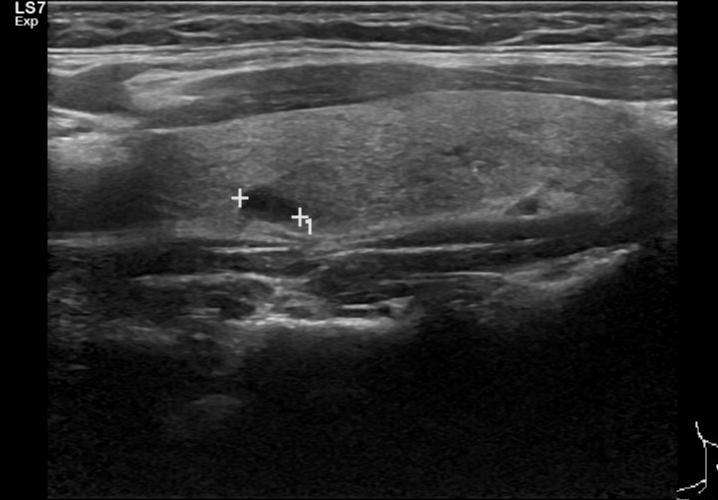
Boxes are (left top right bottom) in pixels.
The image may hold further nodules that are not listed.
Ultrasound of the thyroid gland, two-dimensional grey-scale view.
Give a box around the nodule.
(245 175 293 227)
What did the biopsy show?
Benign on biopsy.